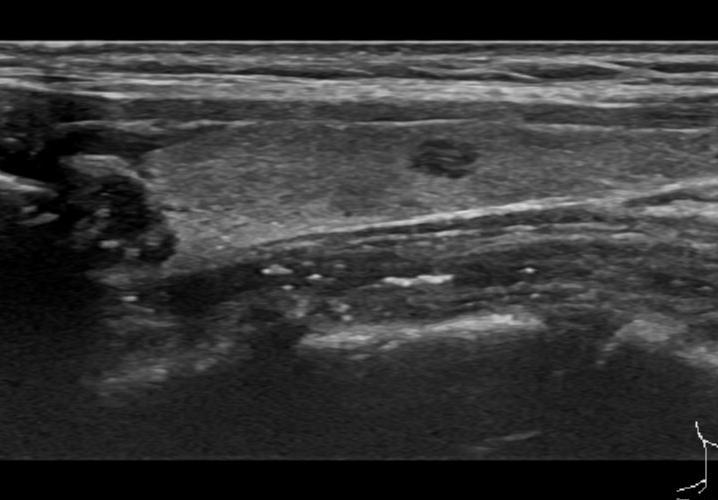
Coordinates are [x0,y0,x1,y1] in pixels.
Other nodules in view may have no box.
Neck ultrasound showing the thyroid, grey scale.
Biopsy-proven benign nodule at [398,131,481,187]. Its width is about an eighth of the image's.